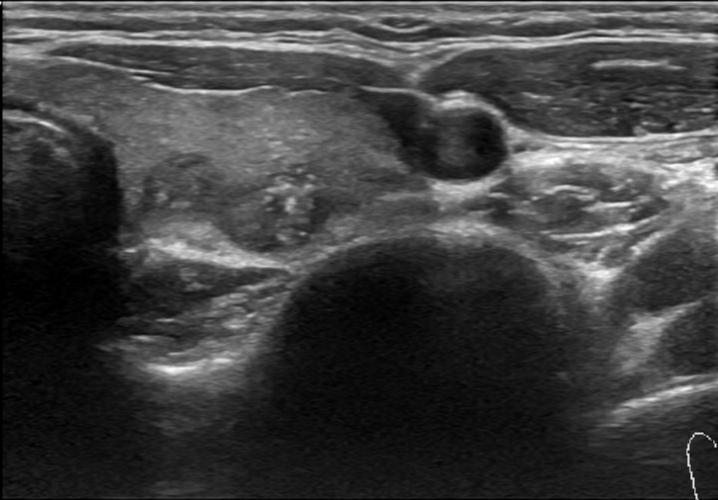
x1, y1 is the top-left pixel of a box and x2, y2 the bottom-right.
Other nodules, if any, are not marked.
Thyroid sonogram, B-mode.
Pathology: malignant
Location: (x1=245 y1=152 x2=329 y2=260)